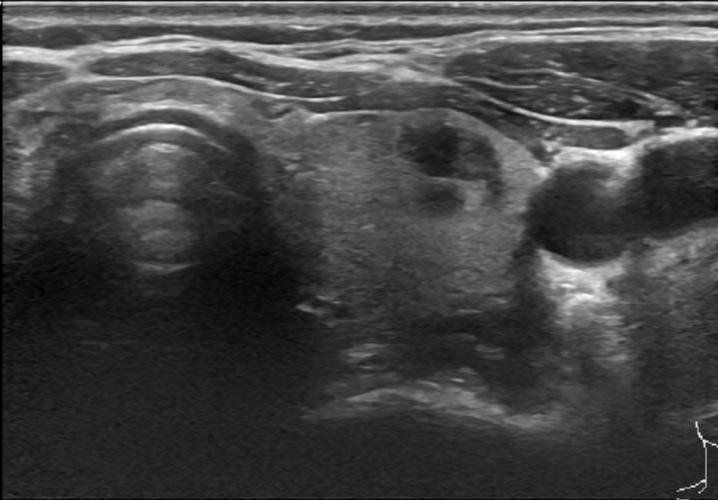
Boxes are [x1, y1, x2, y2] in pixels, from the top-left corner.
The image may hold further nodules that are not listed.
B-mode ultrasound of the thyroid.
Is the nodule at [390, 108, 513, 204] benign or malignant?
Biopsy showed a malignant nodule.